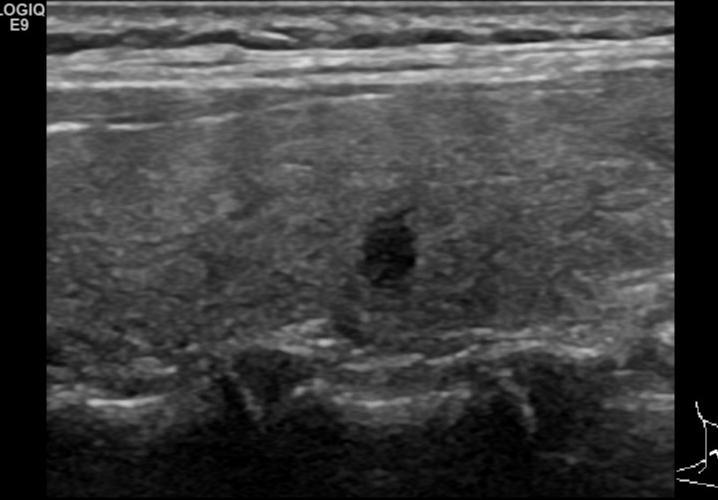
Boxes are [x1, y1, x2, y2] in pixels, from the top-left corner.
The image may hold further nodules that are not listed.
Grey-scale thyroid ultrasound image.
Malignant nodule (biopsy-confirmed): [359, 196, 425, 291].